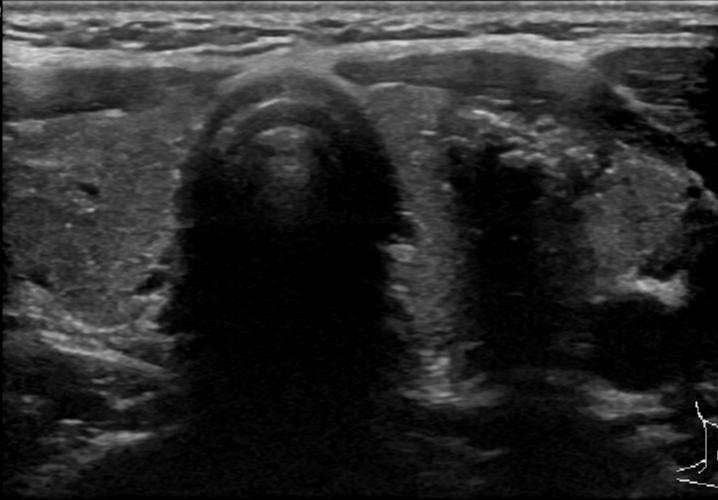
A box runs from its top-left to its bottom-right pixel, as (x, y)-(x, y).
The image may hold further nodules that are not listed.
B-mode thyroid ultrasound.
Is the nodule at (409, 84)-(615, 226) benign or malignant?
Malignant.